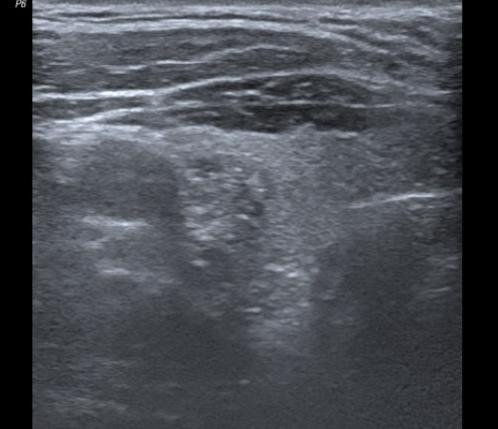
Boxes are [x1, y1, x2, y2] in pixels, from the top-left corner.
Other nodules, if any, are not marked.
Thyroid sonogram, B-mode.
A thyroid nodule is seen at [168, 153, 278, 245]. The biopsy-confirmed diagnosis is malignant.